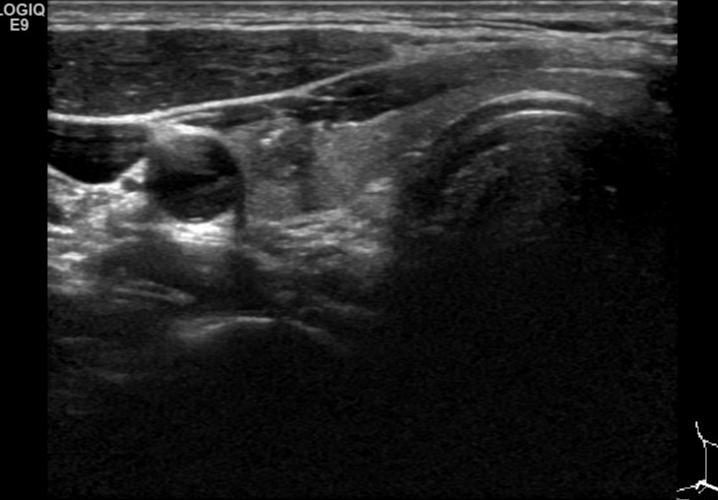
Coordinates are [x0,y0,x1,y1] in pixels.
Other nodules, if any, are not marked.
Ultrasound of the thyroid gland, two-dimensional grey-scale view.
A malignant thyroid nodule, confirmed by biopsy, at [249,117,322,192]. Its width is about a tenth of the image's.